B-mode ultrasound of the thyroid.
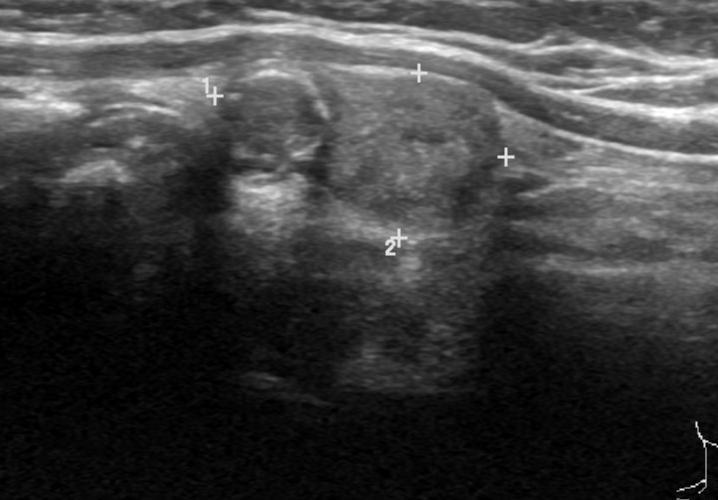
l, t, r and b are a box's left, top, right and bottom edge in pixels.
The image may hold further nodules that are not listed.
Findings: Thyroid nodule at (l=213, t=55, r=504, b=236).
Pathology: Malignant.